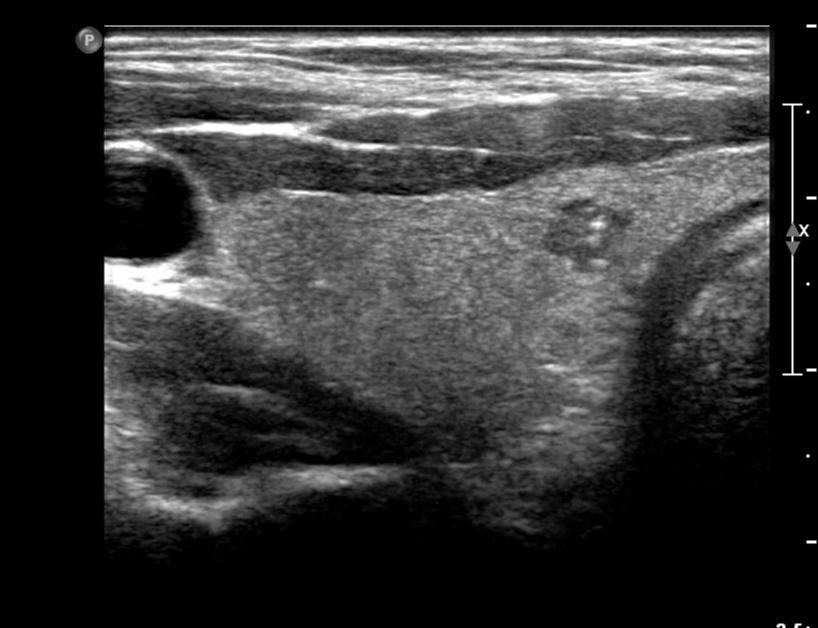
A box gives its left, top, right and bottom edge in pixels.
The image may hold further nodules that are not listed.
This is a B-mode ultrasound image of the thyroid gland.
FINDINGS
The nodule is at [534, 193, 638, 275].
BIOPSY
Malignant nodule.